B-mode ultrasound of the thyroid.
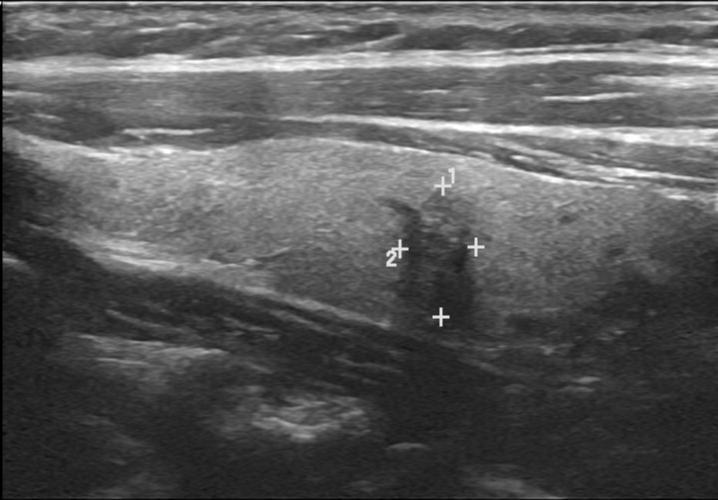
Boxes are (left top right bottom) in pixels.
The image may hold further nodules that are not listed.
FINDINGS
The nodule is at (402 188 469 307).
BIOPSY
Malignant.